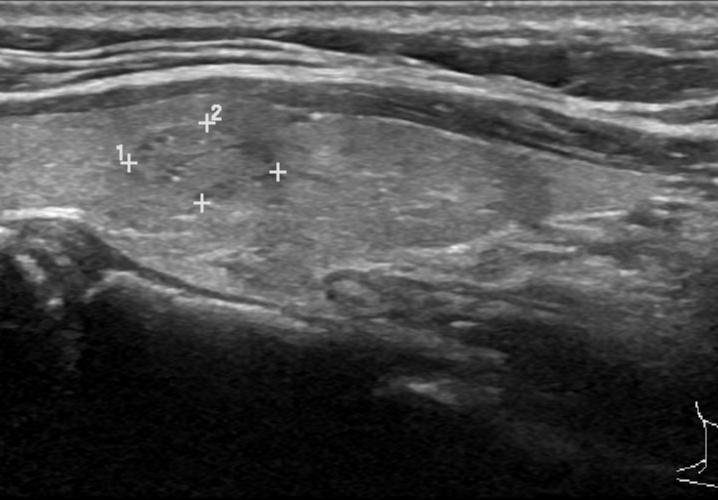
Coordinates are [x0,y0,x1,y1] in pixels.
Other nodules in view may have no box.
Grey-scale thyroid ultrasound image.
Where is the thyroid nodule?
[131,119,272,201]
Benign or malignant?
Benign on biopsy.